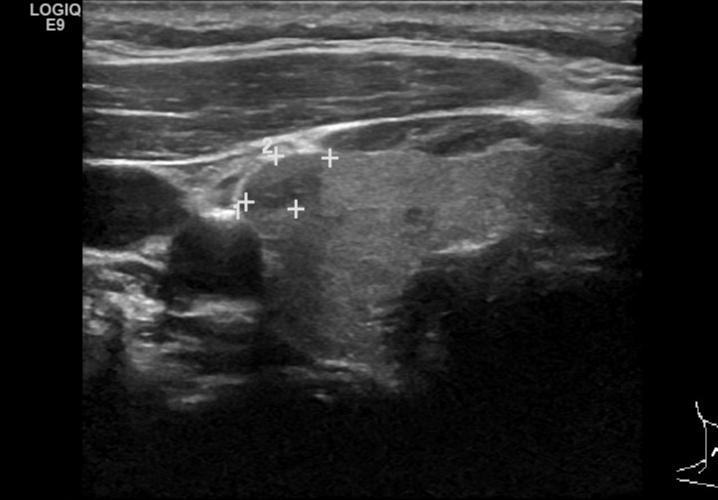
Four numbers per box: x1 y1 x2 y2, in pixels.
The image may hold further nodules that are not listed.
Still image from a thyroid ultrasound examination.
Findings: A thyroid nodule is seen at (236 159 326 204).
Pathology: Benign nodule.